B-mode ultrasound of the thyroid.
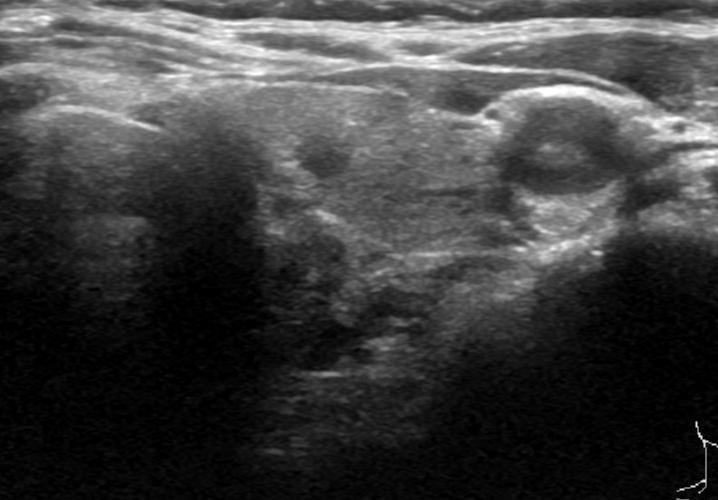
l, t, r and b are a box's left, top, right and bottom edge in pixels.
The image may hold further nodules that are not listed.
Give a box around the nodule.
At (l=291, t=119, r=364, b=188).
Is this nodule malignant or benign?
Malignant on biopsy.